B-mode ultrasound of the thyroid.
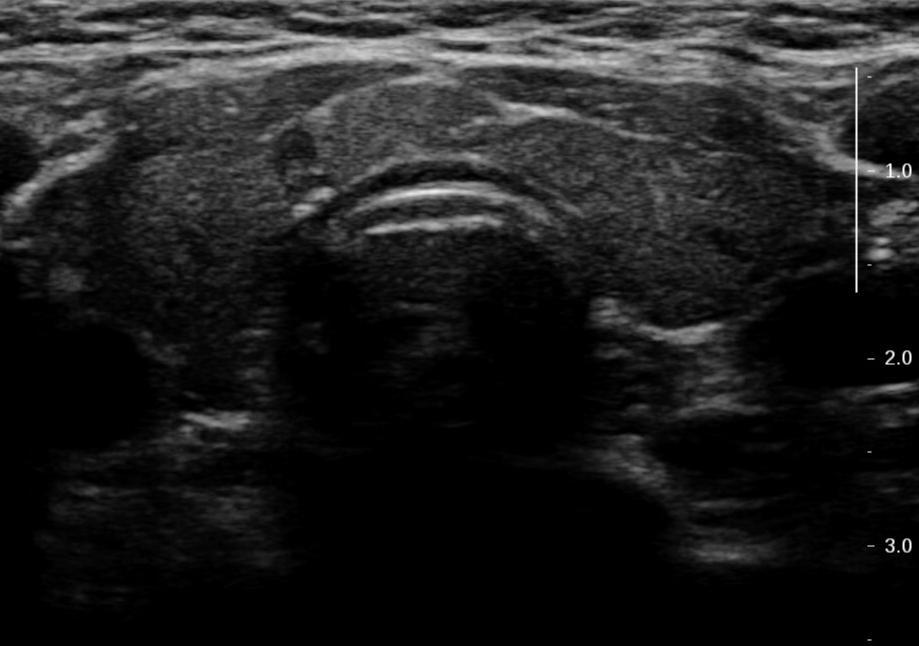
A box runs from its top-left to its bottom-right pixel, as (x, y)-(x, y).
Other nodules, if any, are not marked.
Nodule: (266, 119)-(328, 193)
Biopsy result: malignant